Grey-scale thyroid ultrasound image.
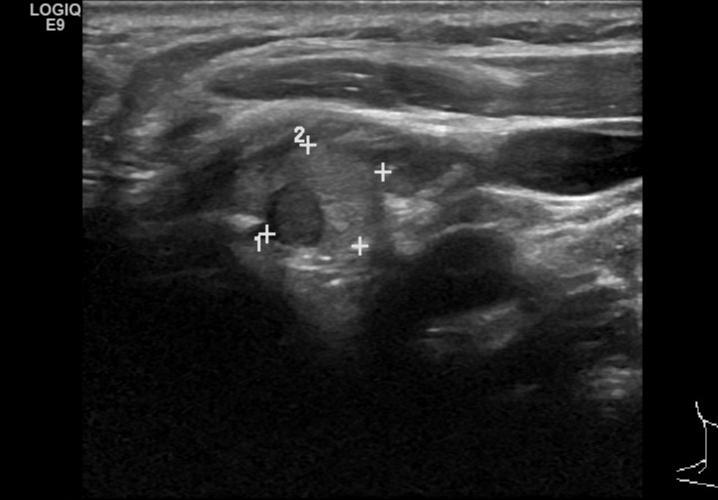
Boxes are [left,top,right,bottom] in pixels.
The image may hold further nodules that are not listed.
A thyroid nodule is seen at [264,178,333,256]. It spans about a tenth of the image width. Biopsy showed it to be benign.